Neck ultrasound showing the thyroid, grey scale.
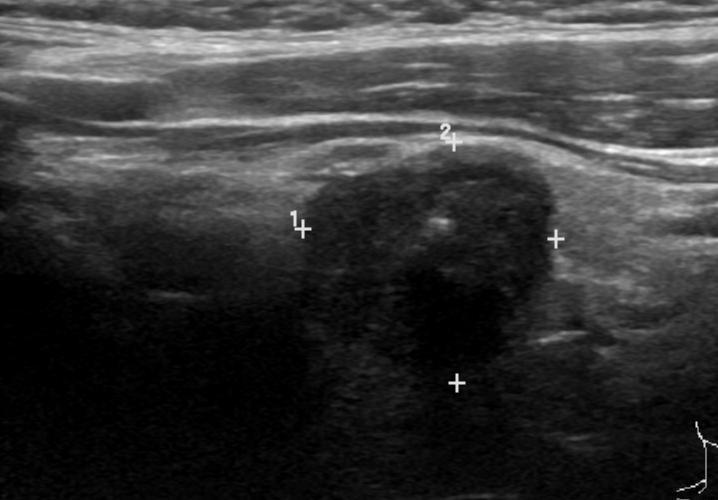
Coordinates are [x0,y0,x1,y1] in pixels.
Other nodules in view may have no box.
Findings: A nodule lies at [300,138,551,379].
Pathology: Malignant nodule.